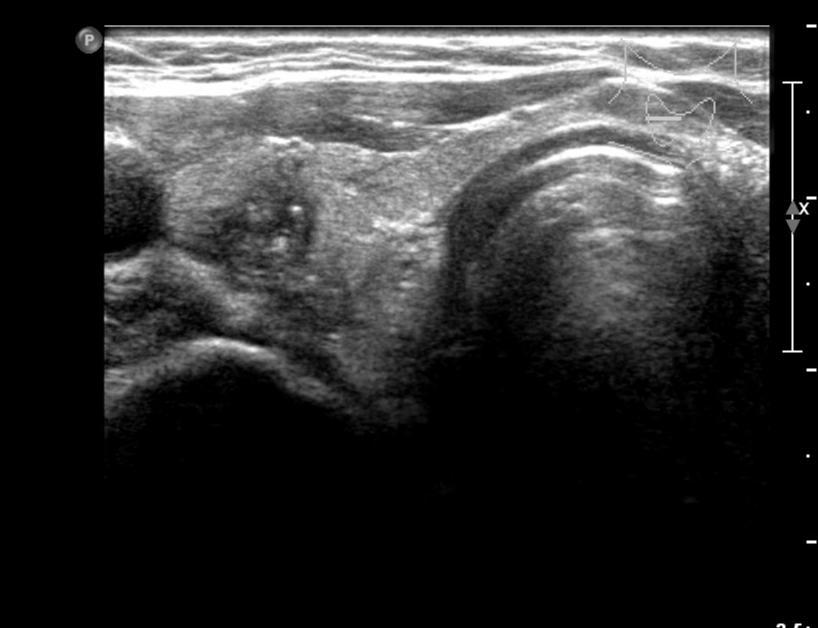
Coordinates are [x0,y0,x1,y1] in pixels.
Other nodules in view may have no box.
Thyroid sonogram, B-mode.
Thyroid nodule at [208,169,330,303]. Biopsy result: malignant.